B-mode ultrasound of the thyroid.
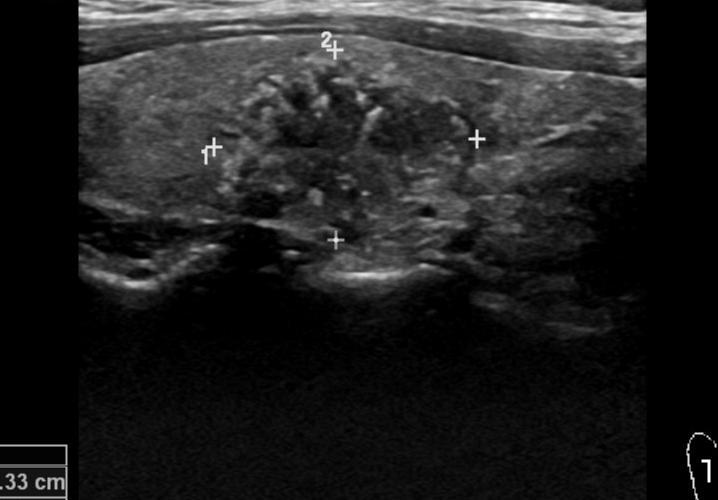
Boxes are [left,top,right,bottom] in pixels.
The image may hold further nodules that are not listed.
A thyroid nodule is seen at [211,60,471,236]. Biopsy result: malignant.